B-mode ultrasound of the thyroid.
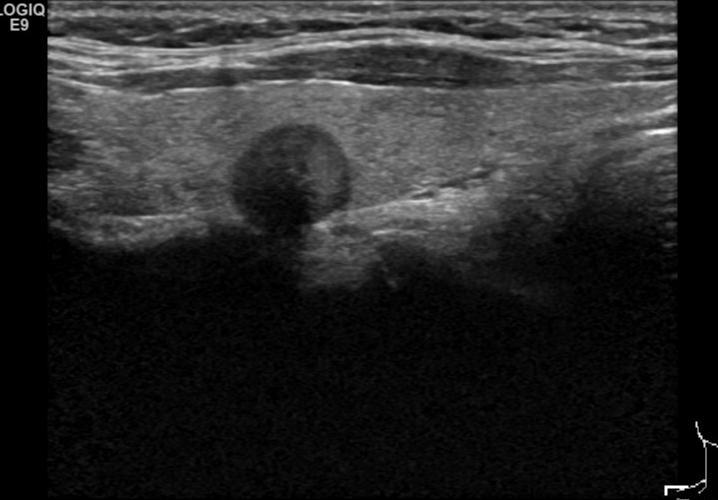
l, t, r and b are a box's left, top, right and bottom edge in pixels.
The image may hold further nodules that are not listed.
At (l=219, t=111, r=362, b=244) there is a thyroid nodule that proved malignant on biopsy. Its width is about a fifth of the image's.